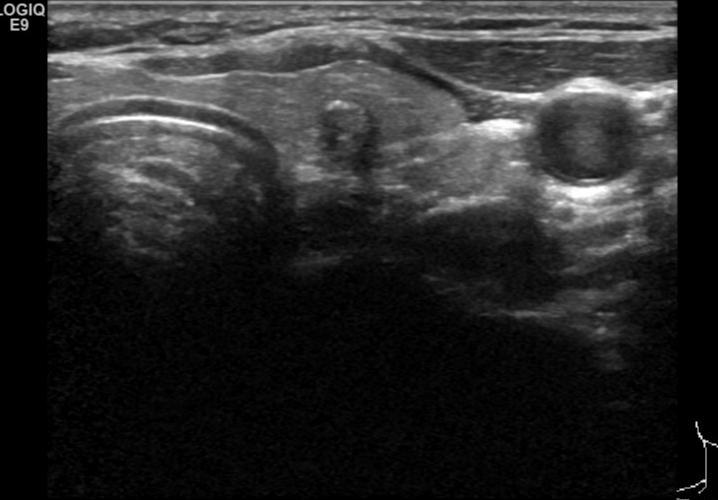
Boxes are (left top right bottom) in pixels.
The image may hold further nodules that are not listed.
B-mode ultrasound of the thyroid.
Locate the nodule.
At (306 89 373 170).
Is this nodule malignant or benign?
Malignant.